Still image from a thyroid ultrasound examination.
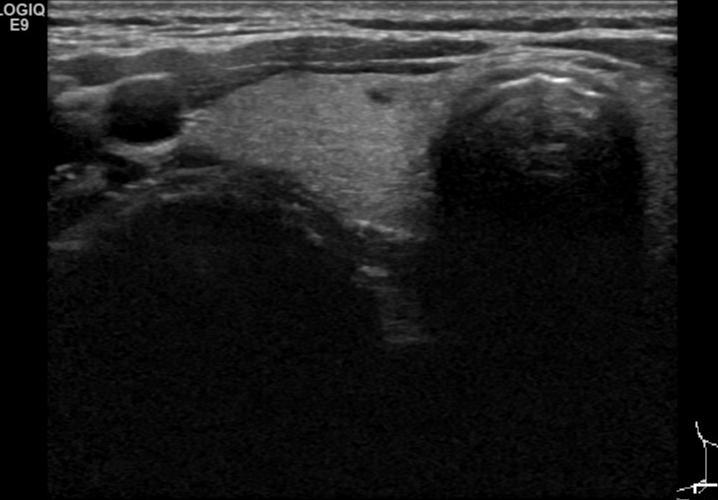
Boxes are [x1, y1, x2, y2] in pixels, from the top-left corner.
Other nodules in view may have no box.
A nodule lies at [358, 74, 406, 111]. Biopsy confirmed a benign nodule.